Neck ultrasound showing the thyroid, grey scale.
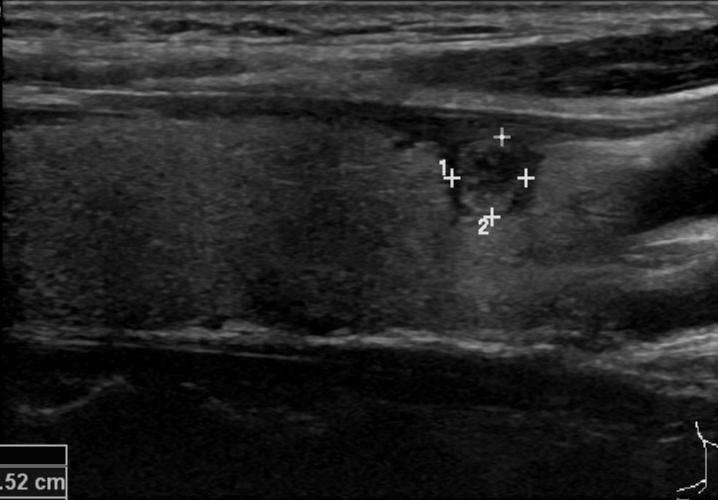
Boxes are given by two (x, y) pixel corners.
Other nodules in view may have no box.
There is a thyroid nodule at (449, 132)-(530, 216). Biopsy confirmed a malignant nodule.